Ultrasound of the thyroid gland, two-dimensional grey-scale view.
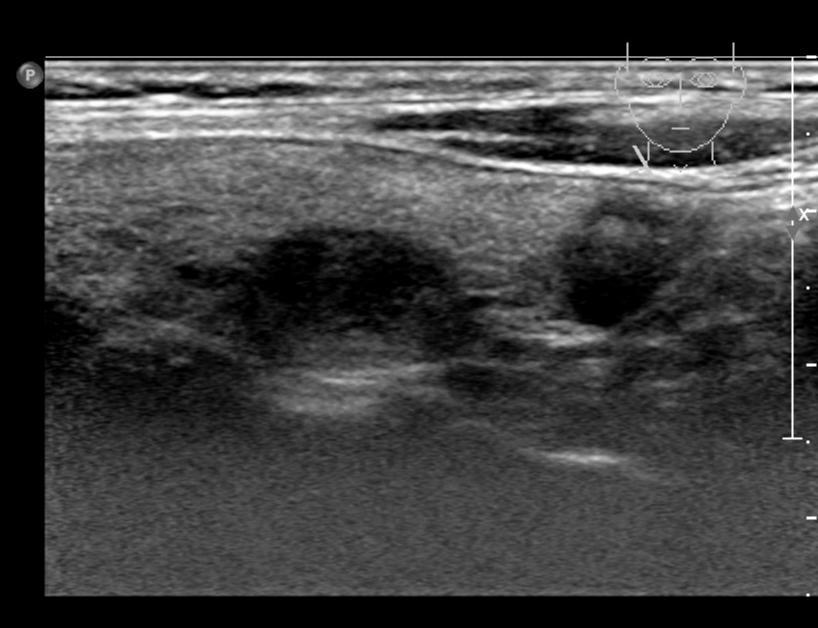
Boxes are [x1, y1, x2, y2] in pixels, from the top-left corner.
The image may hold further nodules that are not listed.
Pathology: malignant
Location: [211, 208, 469, 382]